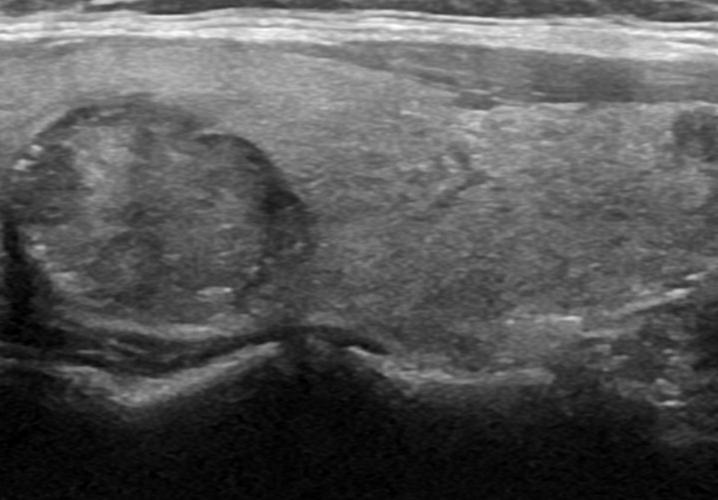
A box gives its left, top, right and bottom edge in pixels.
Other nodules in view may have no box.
Thyroid sonogram, B-mode.
Malignant nodule (biopsy-confirmed): [1, 81, 324, 325].